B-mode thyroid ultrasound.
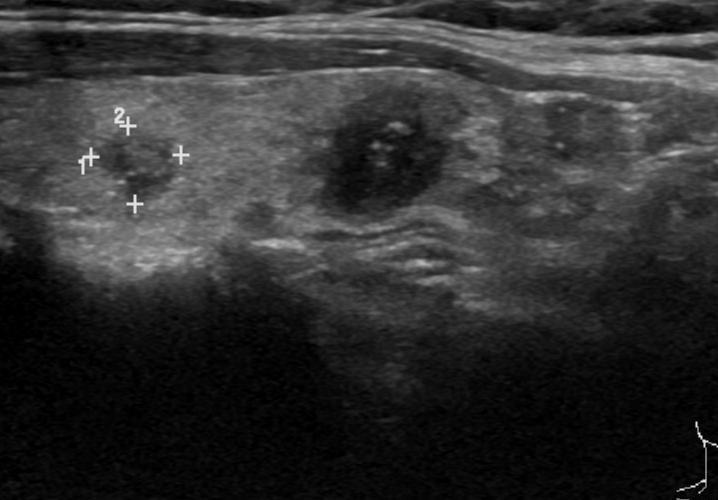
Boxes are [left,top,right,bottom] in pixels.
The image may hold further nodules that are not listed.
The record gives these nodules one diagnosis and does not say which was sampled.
Two nodules are marked, from left to right: [95,129,173,195]; [311,70,468,228]. Recorded diagnosis for the nodules together: malignant.